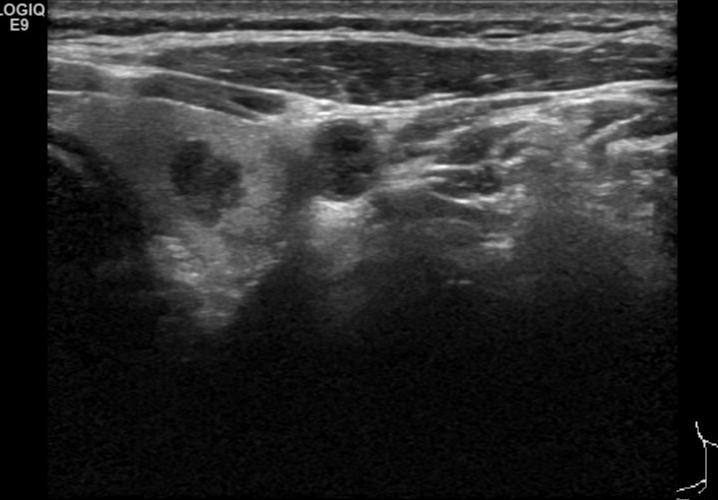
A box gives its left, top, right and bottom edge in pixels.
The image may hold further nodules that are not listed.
Ultrasound of the thyroid gland, two-dimensional grey-scale view.
Nodule: [161, 131, 260, 242]
Biopsy result: malignant